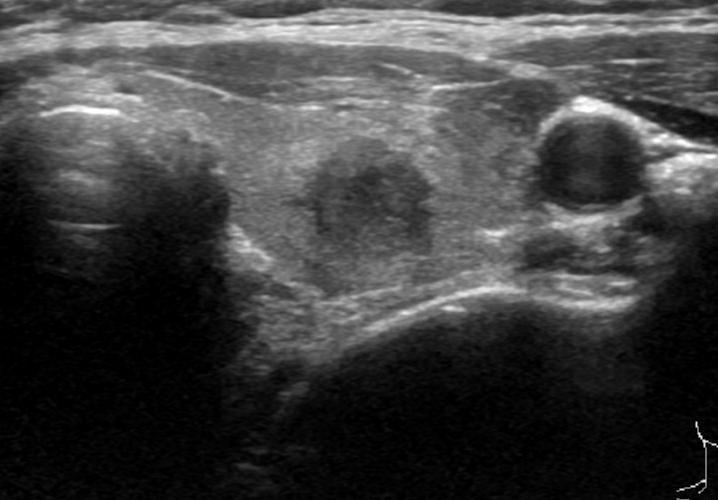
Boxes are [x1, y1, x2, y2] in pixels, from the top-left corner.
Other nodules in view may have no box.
Thyroid sonogram, B-mode.
{"nodules": [{"box": [300, 127, 441, 266]}], "biopsy": "malignant"}